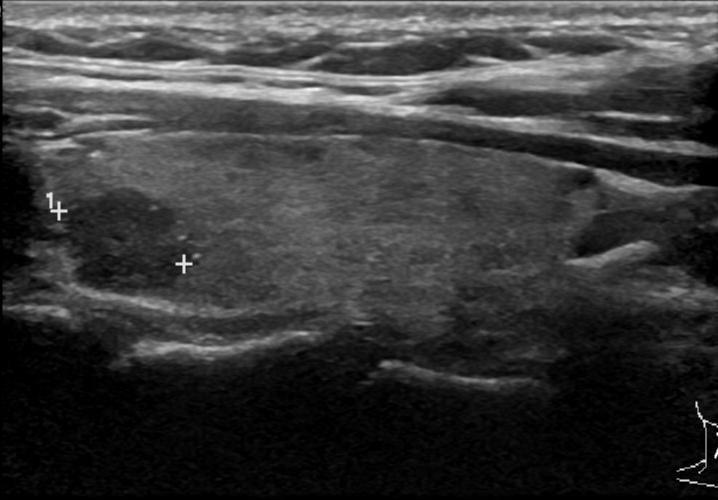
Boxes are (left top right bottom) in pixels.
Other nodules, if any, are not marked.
Neck ultrasound showing the thyroid, grey scale.
A thyroid nodule occupies (64 180 187 299). Biopsy confirmed a malignant nodule.